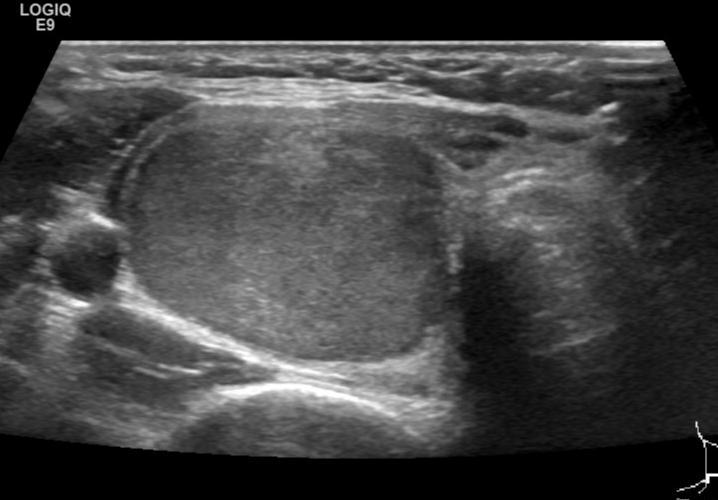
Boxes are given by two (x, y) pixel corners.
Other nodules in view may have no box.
Thyroid sonogram, B-mode.
A thyroid nodule is seen at (123, 99)-(461, 370). It spans about half of the image width. Biopsy showed it to be benign.